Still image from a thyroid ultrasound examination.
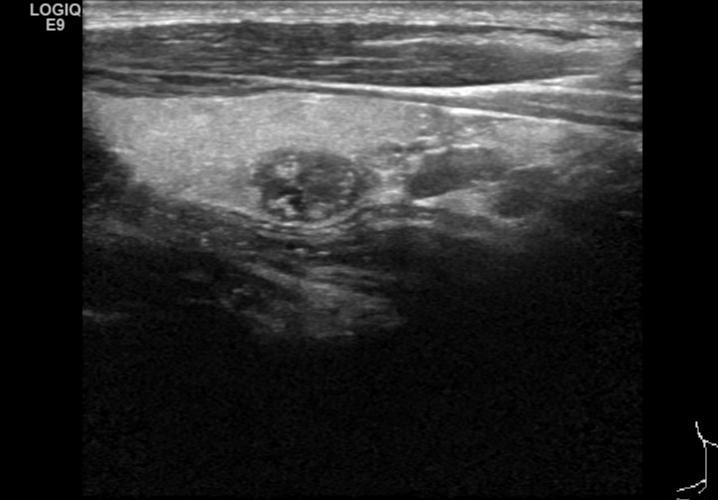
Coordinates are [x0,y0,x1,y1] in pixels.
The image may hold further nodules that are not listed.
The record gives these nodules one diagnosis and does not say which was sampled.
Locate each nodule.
[245,142,377,228]; [398,137,513,207] (left to right).
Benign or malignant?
Recorded diagnosis for the nodules together: malignant.